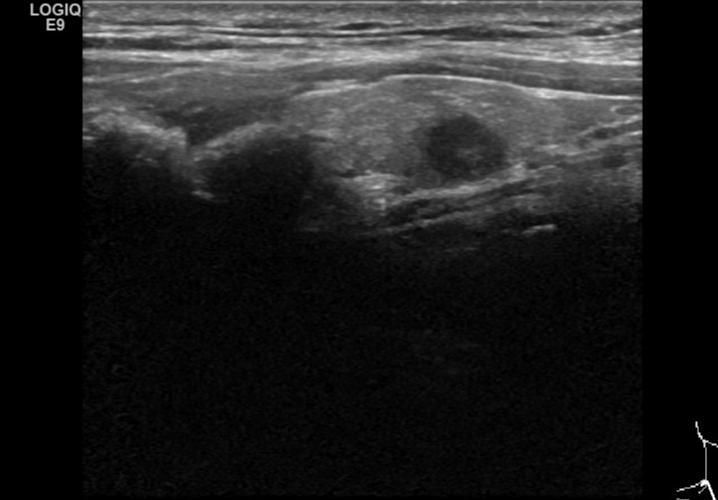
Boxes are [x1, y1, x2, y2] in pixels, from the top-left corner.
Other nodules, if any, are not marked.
This is a B-mode ultrasound image of the thyroid gland.
There is a thyroid nodule at [414, 109, 517, 186]. It was malignant on biopsy.